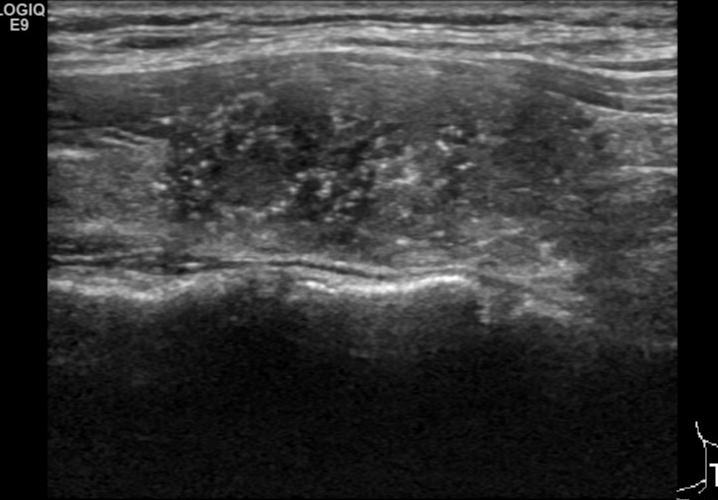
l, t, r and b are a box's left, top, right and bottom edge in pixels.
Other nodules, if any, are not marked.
This is a B-mode ultrasound image of the thyroid gland.
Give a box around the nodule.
At (l=152, t=78, r=452, b=252).
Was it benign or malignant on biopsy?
Malignant.